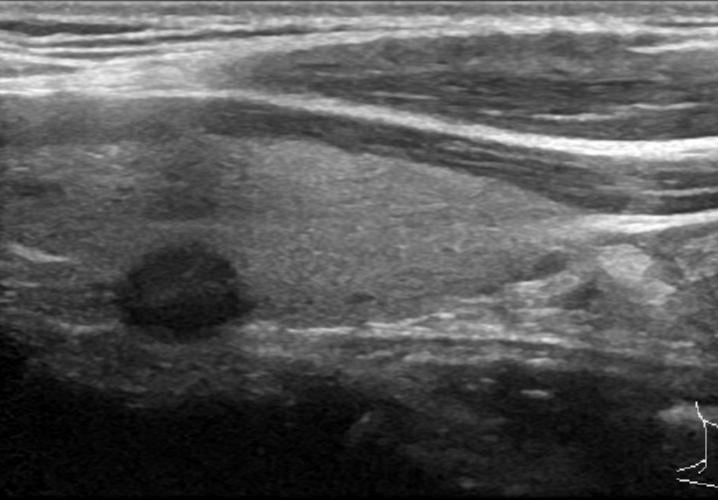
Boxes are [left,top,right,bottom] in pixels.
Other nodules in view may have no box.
B-mode ultrasound of the thyroid.
Nodule: [111,238,263,348]
Biopsy result: malignant